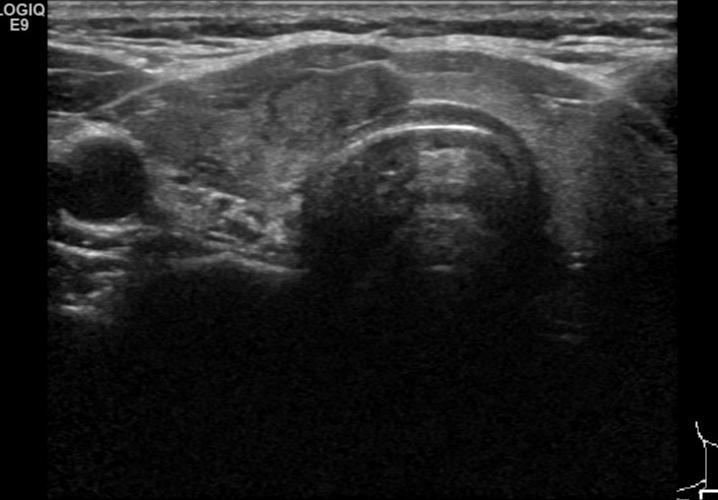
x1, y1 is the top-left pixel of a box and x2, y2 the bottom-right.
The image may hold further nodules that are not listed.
B-mode thyroid ultrasound.
There is a thyroid nodule at (x1=257 y1=58 x2=410 y2=150). Biopsy result: malignant.